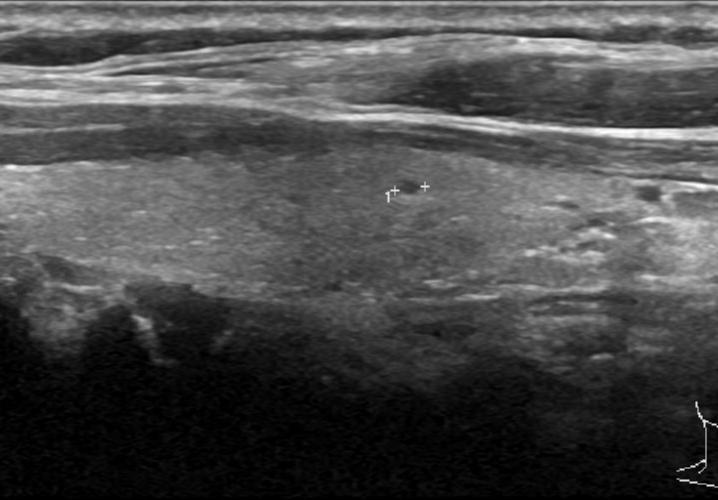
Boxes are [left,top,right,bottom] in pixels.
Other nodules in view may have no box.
B-mode thyroid ultrasound.
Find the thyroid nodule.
[400,171,422,210]
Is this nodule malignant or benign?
Benign.